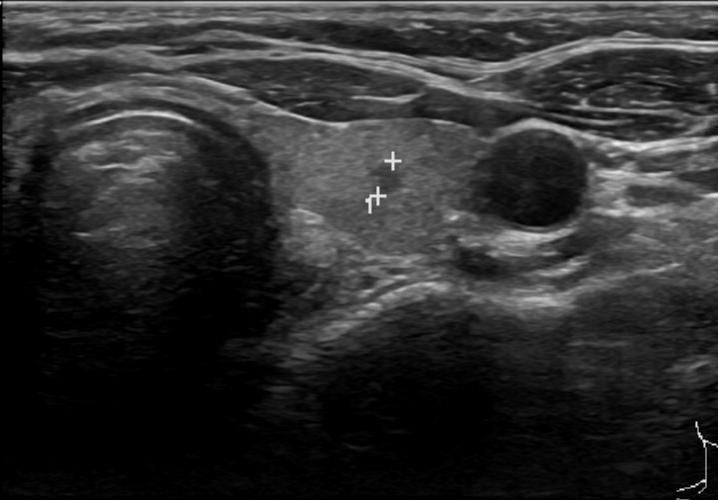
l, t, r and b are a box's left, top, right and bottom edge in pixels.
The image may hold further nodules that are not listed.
Ultrasound of the thyroid gland, two-dimensional grey-scale view.
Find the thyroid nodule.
The nodule is at (l=372, t=162, r=406, b=195).
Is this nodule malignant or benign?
Benign on biopsy.